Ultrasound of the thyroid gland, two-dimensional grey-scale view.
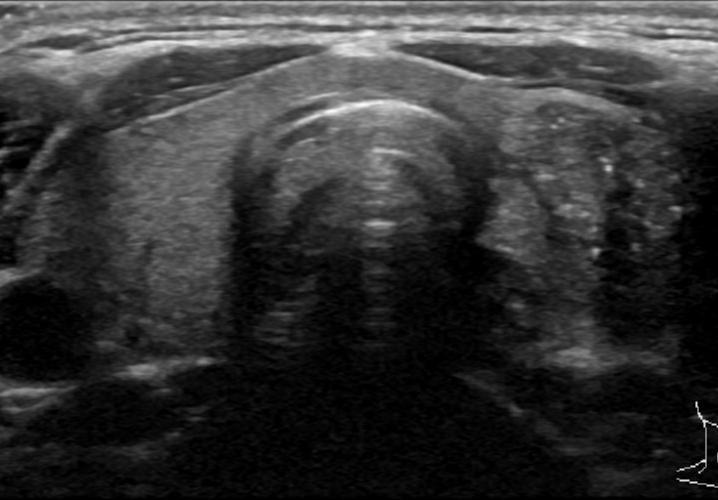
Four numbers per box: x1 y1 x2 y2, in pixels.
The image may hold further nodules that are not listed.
A nodule lies at (511 94 673 272). It spans about a quarter of the image width. Biopsy showed it to be malignant.